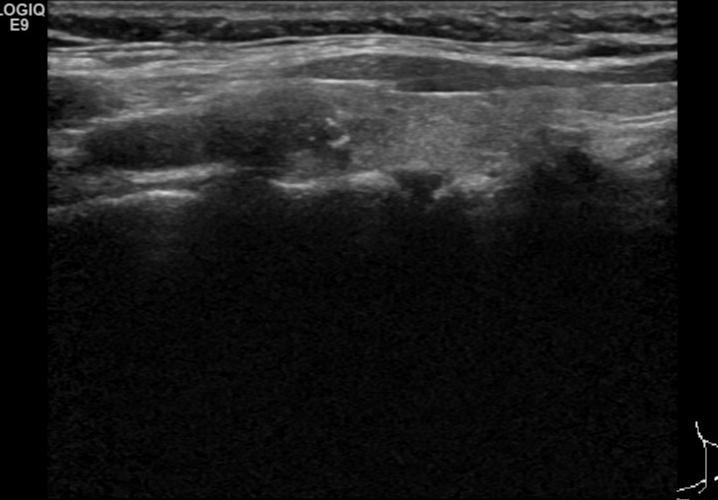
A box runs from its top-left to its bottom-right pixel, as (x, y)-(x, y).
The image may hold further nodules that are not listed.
Ultrasound of the thyroid gland, two-dimensional grey-scale view.
Biopsy result: malignant
Nodule: (300, 95)-(367, 169)